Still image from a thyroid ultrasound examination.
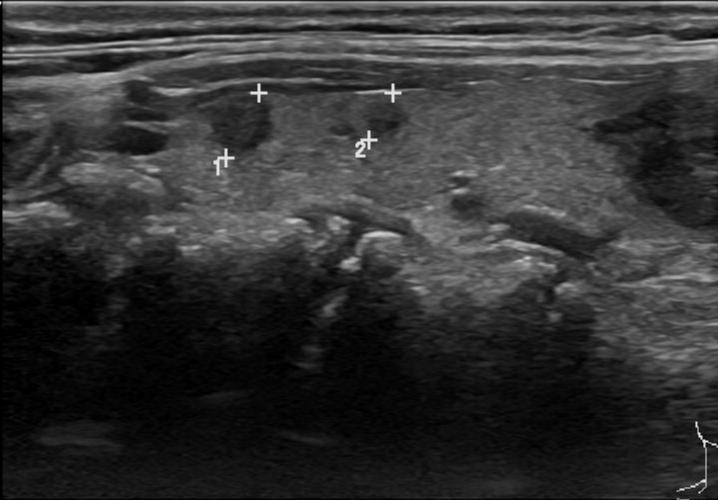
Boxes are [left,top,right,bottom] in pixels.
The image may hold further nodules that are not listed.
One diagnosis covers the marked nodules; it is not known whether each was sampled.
Two nodules are marked, from left to right: [205,90,272,153]; [364,95,410,139]. One diagnosis is recorded for this image: malignant.